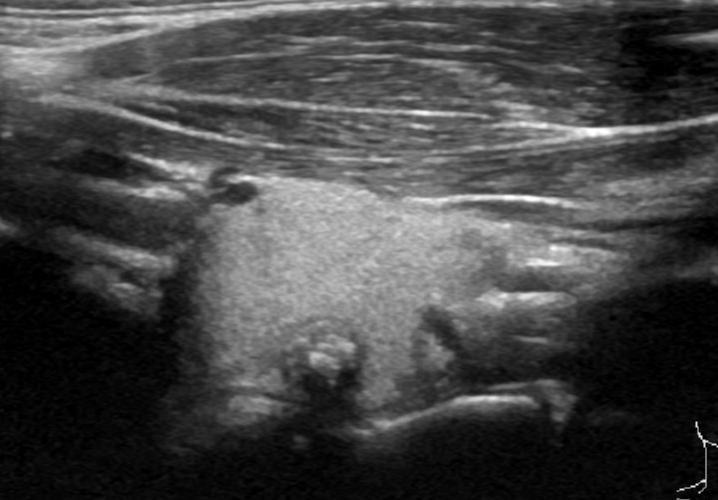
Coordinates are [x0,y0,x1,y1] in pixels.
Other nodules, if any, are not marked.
Thyroid sonogram, B-mode.
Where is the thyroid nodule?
The nodule is at [269,304,376,397].
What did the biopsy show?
Biopsy showed a malignant nodule.